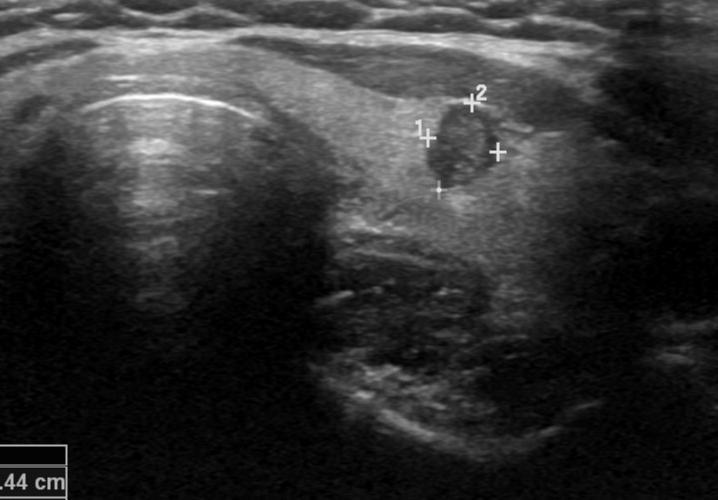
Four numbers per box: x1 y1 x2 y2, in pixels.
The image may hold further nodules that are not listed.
Still image from a thyroid ultrasound examination.
A thyroid nodule is seen at (422 98 494 195). Biopsy confirmed a malignant nodule.